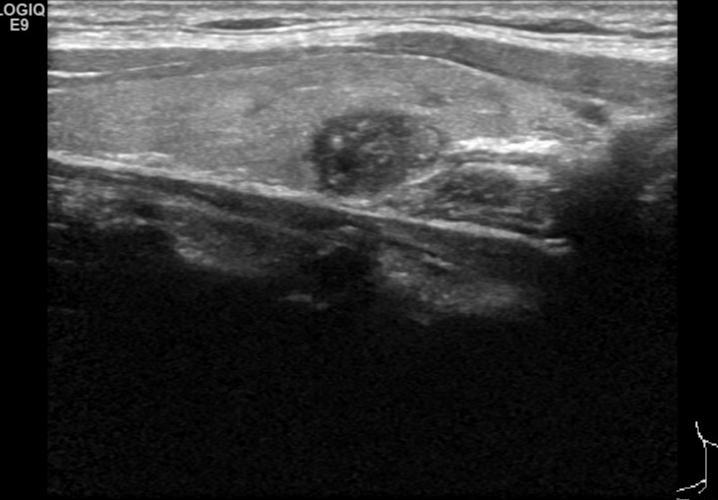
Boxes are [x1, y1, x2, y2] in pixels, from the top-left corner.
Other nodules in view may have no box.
Still image from a thyroid ultrasound examination.
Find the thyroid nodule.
[297, 95, 456, 208]
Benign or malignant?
Malignant on biopsy.